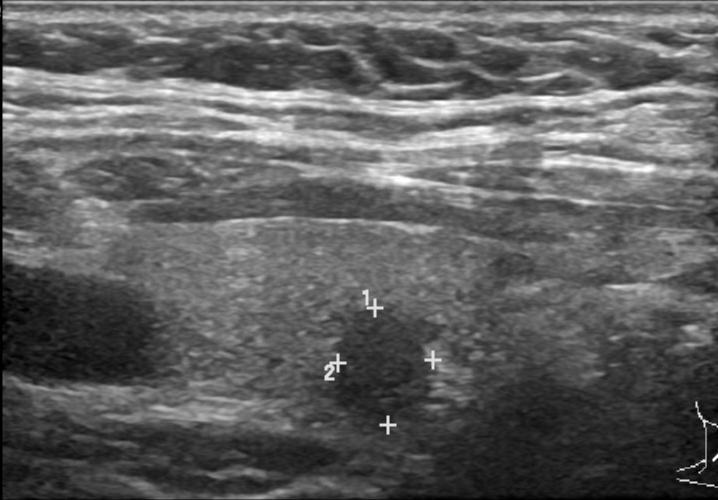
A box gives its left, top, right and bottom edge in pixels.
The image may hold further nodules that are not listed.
B-mode thyroid ultrasound.
A thyroid nodule occupies [334, 308, 430, 420]. Malignant on biopsy.